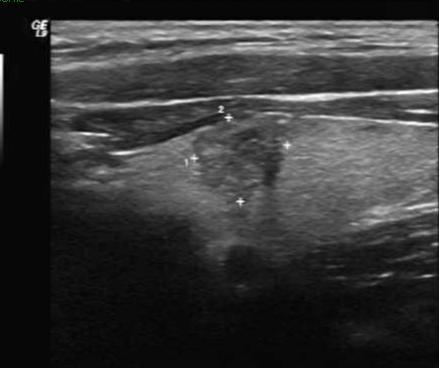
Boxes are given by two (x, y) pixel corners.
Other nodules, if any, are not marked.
Neck ultrasound showing the thyroid, grey scale.
nodule box: (189, 114)-(288, 203)
biopsy: malignant